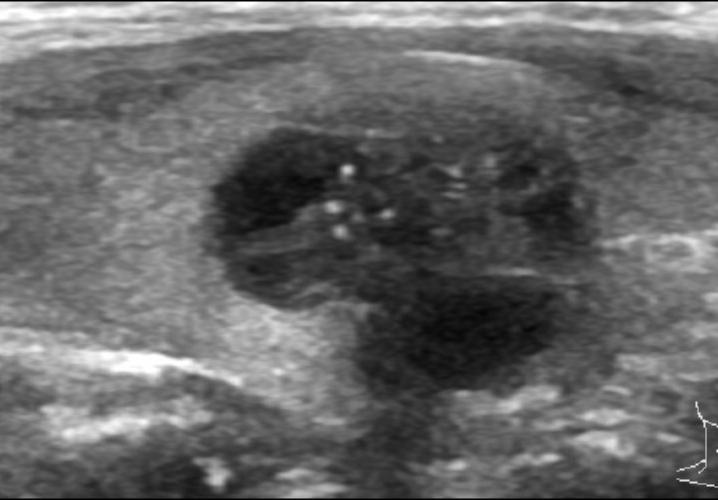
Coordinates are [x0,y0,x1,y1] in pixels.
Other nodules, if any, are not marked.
This is a B-mode ultrasound image of the thyroid gland.
Ultrasound: There is a thyroid nodule at [203,95,618,417]. It spans about three fifths of the image width.
Biopsy: Malignant nodule.